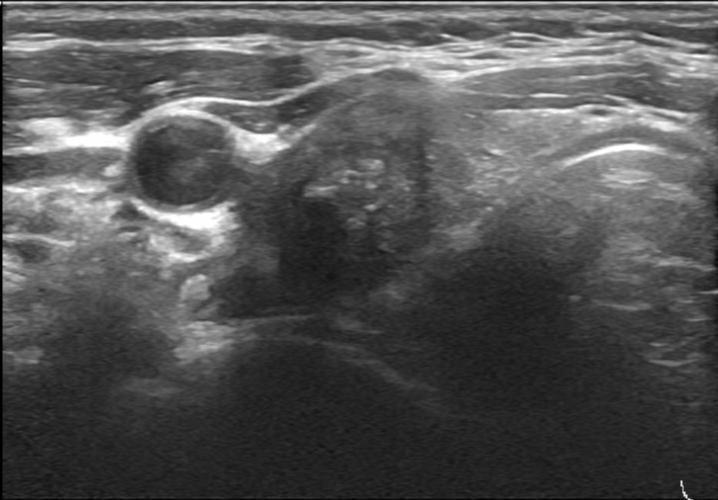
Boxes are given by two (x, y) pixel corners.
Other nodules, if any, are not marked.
B-mode thyroid ultrasound.
nodule box: (283, 132)-(441, 281)
biopsy: malignant